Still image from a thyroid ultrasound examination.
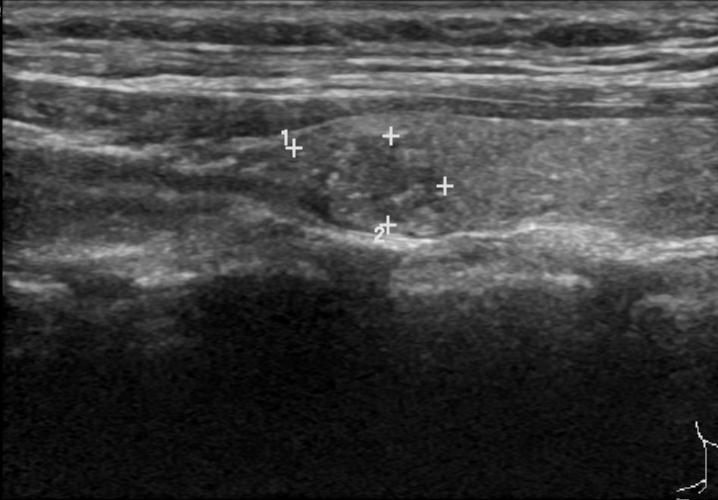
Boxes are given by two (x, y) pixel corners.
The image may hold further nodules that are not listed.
The nodule is at (311, 140)-(444, 226). Biopsy confirmed a malignant nodule.